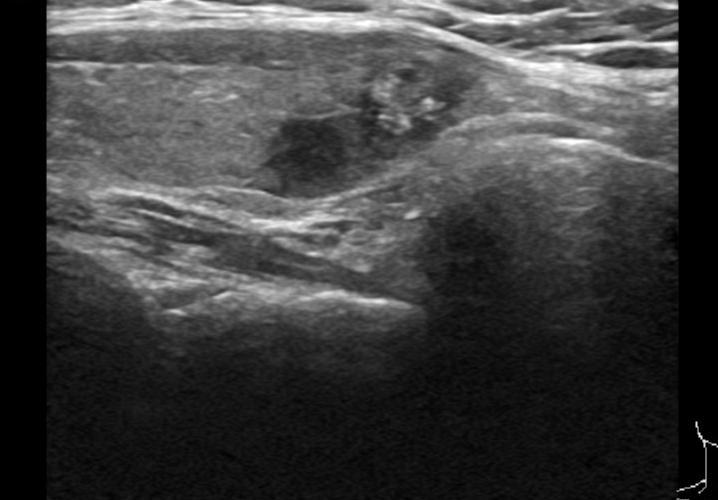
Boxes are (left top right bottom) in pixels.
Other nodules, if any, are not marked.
Neck ultrasound showing the thyroid, grey scale.
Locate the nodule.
The nodule is at (353 42 459 153).
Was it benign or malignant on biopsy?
Malignant.